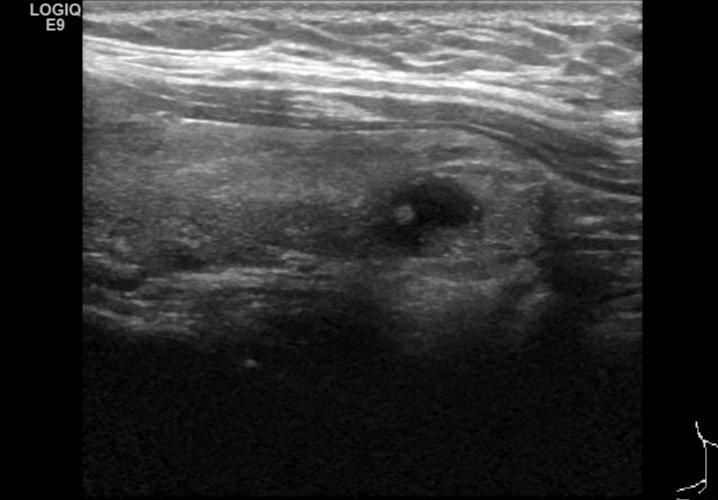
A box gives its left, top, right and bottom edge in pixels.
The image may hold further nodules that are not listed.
Grey-scale thyroid ultrasound image.
There is a thyroid nodule at [366, 167, 490, 267]. Malignant on biopsy.